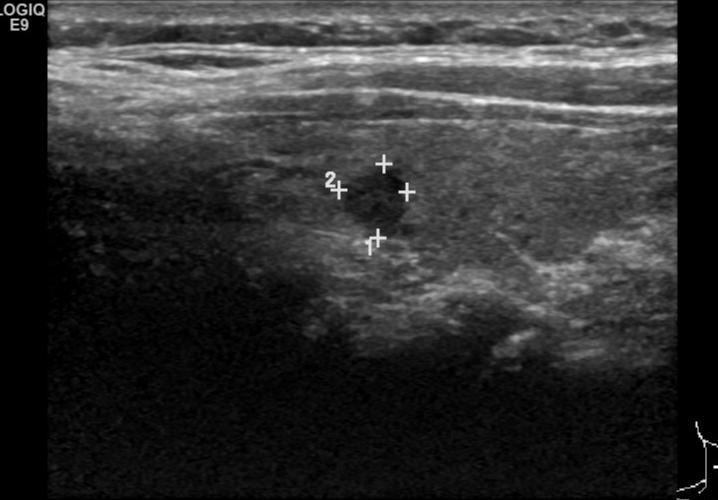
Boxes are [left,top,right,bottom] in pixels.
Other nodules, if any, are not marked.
Still image from a thyroid ultrasound examination.
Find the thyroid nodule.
The nodule is at [346,167,405,235].
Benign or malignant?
Biopsy showed a malignant nodule.